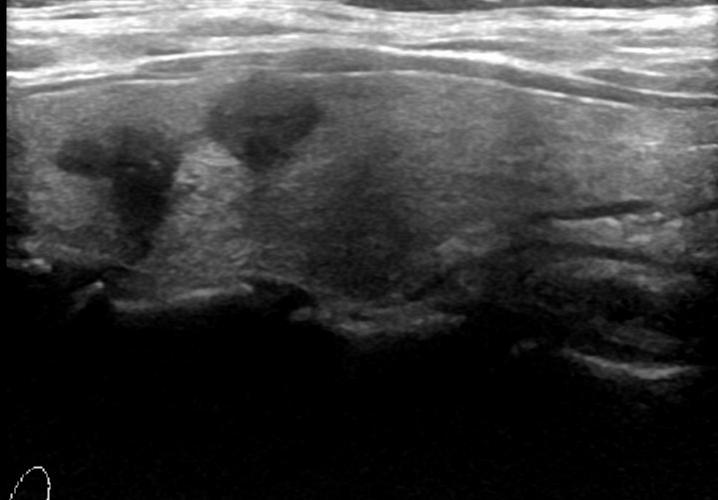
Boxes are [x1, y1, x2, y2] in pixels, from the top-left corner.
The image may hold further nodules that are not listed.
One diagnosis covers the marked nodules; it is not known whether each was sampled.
Ultrasound of the thyroid gland, two-dimensional grey-scale view.
Two nodules are marked, from left to right: [47, 114, 180, 263]; [196, 67, 326, 175]. The diagnosis recorded for this image is malignant.